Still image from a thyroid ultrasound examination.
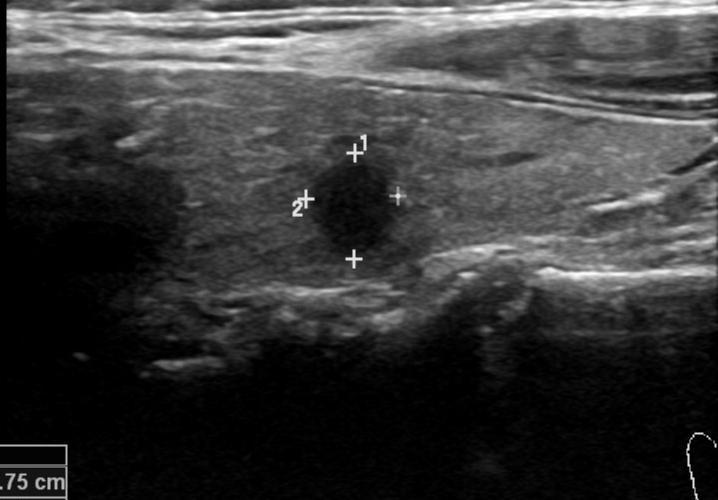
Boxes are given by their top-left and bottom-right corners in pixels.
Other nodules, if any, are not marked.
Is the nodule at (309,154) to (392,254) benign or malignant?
Biopsy showed a malignant nodule.